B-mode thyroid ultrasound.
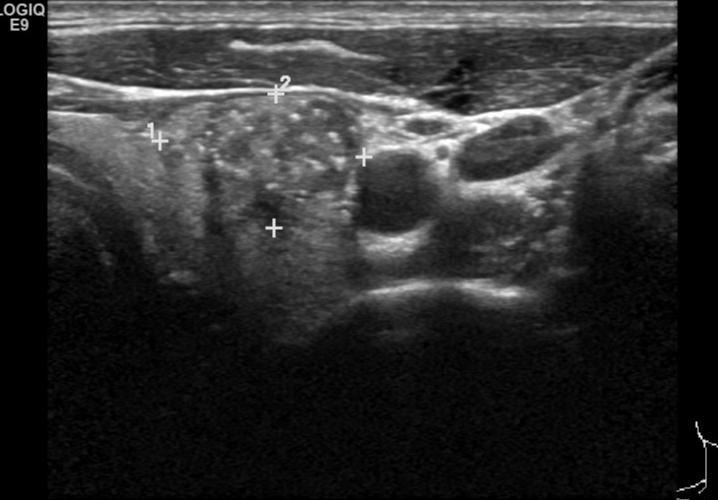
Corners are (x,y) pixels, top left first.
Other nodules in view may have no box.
nodule box: (159,99) to (356,206)
biopsy: malignant